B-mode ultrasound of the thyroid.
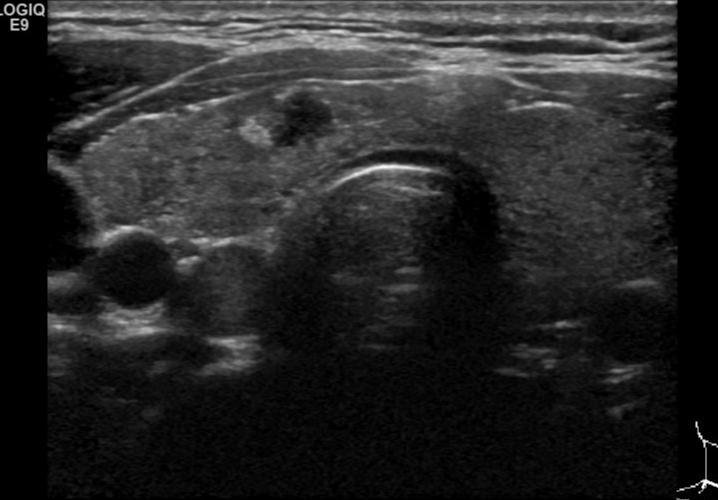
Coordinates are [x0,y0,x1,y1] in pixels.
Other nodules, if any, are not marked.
Biopsy-proven malignant nodule at [220,85,341,162].